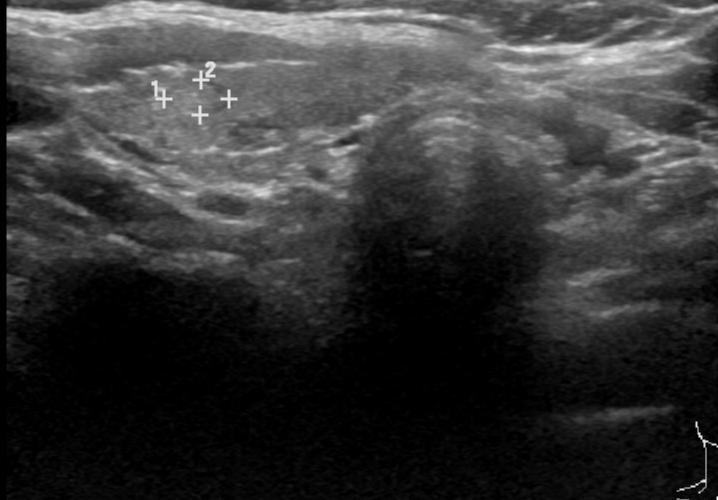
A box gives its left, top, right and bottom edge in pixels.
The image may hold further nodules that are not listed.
Ultrasound of the thyroid gland, two-dimensional grey-scale view.
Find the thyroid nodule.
At [165, 78, 223, 111].
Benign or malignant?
Benign on biopsy.